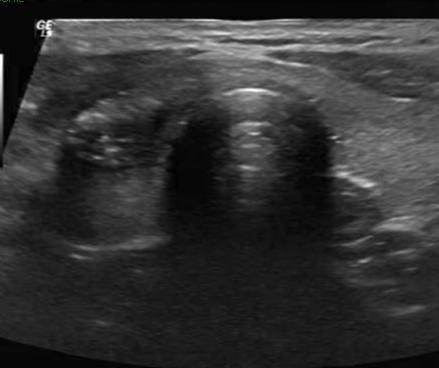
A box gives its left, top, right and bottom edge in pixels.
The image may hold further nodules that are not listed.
Thyroid sonogram, B-mode.
{"nodules": [{"box": [57, 76, 165, 179]}], "biopsy": "malignant"}